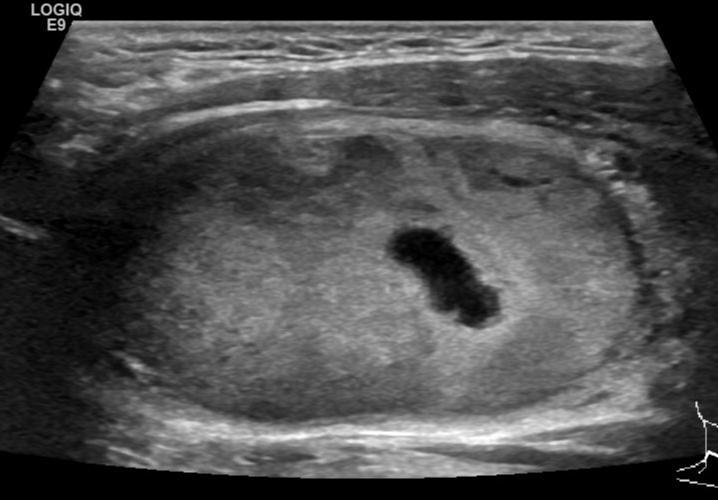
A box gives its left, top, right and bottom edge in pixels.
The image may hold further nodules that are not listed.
Neck ultrasound showing the thyroid, grey scale.
At [84, 107, 649, 430] there is a thyroid nodule that proved benign on biopsy.